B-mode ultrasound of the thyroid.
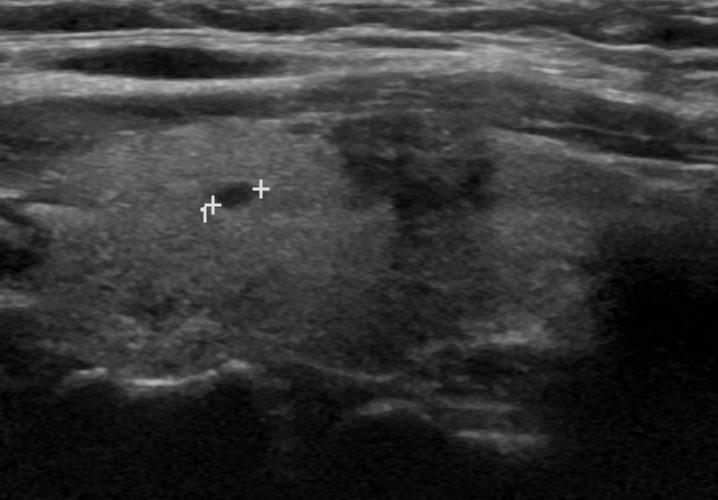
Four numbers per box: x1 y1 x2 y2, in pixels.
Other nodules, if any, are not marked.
Benign nodule (biopsy-confirmed): (215 172 259 211).